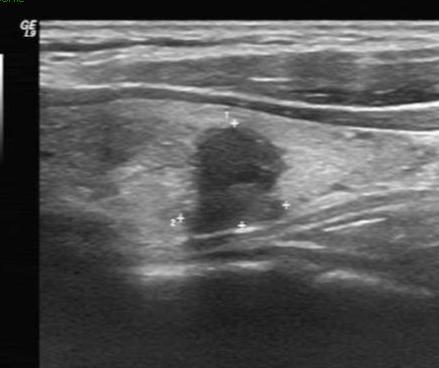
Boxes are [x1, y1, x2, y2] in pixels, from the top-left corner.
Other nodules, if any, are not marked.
Thyroid sonogram, B-mode.
Findings: The nodule is at [184, 119, 288, 232].
Pathology: Benign.